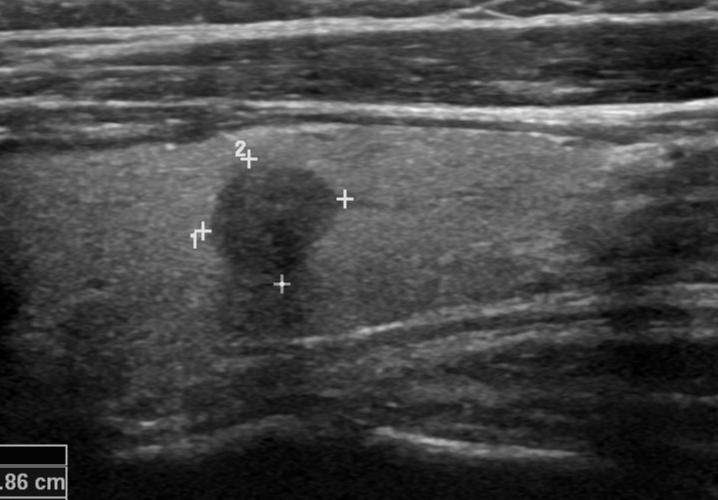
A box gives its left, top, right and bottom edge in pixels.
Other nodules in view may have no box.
B-mode ultrasound of the thyroid.
Location: [208, 164, 336, 270]
Pathology: malignant